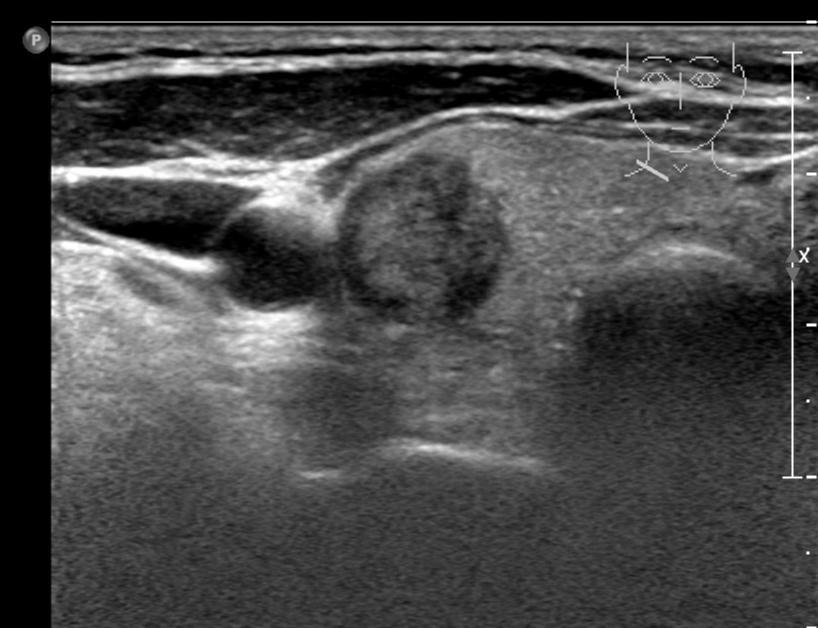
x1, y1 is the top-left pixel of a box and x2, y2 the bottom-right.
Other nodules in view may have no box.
B-mode thyroid ultrasound.
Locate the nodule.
At (x1=337 y1=142 x2=533 y2=335).
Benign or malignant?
Biopsy showed a malignant nodule.